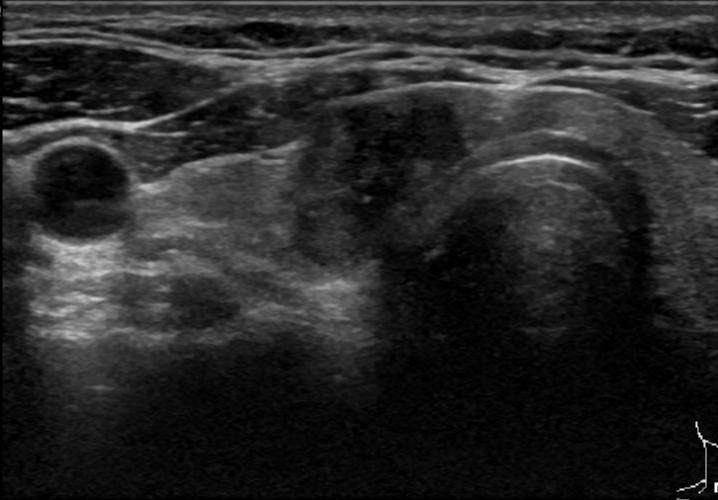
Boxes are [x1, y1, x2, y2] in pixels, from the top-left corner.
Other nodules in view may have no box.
This is a B-mode ultrasound image of the thyroid gland.
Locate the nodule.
[289, 92, 473, 279]
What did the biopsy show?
Biopsy showed a malignant nodule.